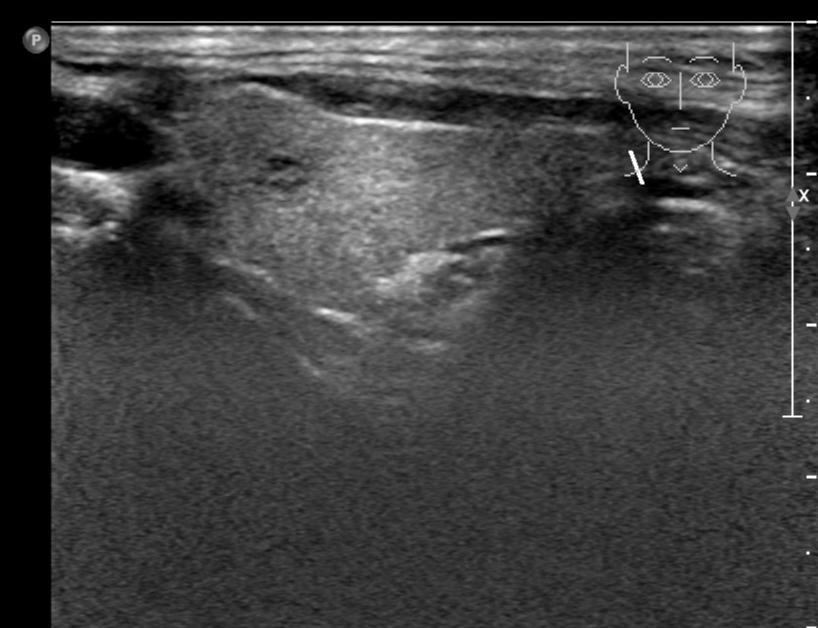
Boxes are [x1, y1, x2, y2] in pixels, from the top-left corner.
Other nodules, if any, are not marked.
This is a B-mode ultrasound image of the thyroid gland.
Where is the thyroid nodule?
[253, 144, 313, 206]
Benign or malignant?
Benign on biopsy.